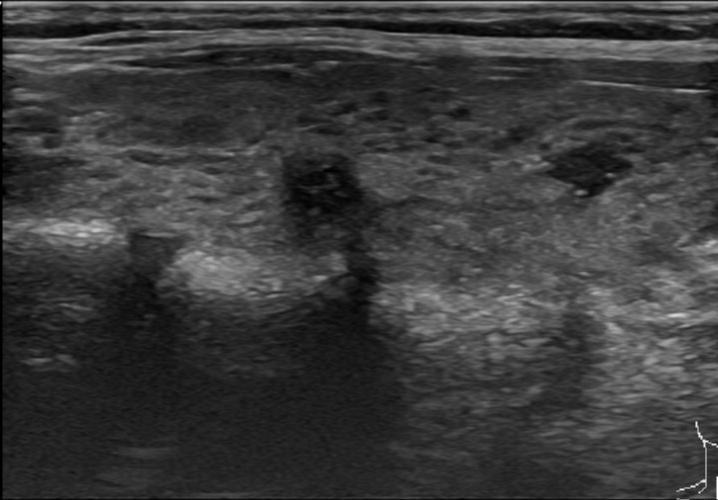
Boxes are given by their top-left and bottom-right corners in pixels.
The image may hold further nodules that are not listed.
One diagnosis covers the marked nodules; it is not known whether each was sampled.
Still image from a thyroid ultrasound examination.
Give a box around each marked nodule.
(268,146) to (392,260); (535,140) to (639,199) (left to right).
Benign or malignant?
Recorded diagnosis for the nodules together: malignant.